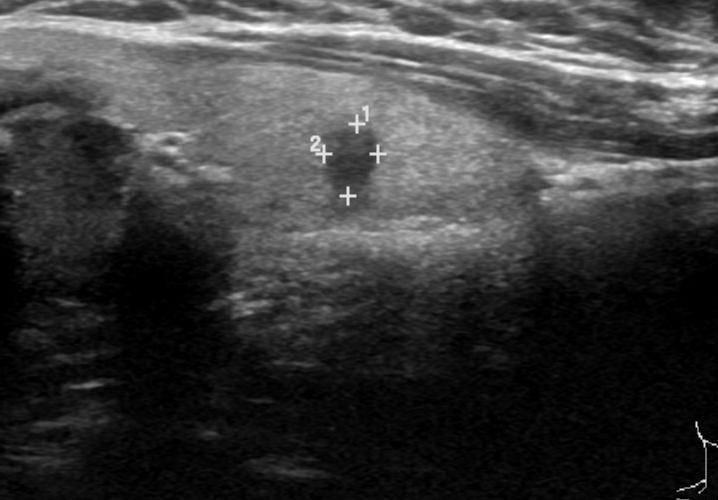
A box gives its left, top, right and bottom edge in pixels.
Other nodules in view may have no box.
Ultrasound of the thyroid gland, two-dimensional grey-scale view.
Malignant nodule (biopsy-confirmed): [324, 121, 378, 200].